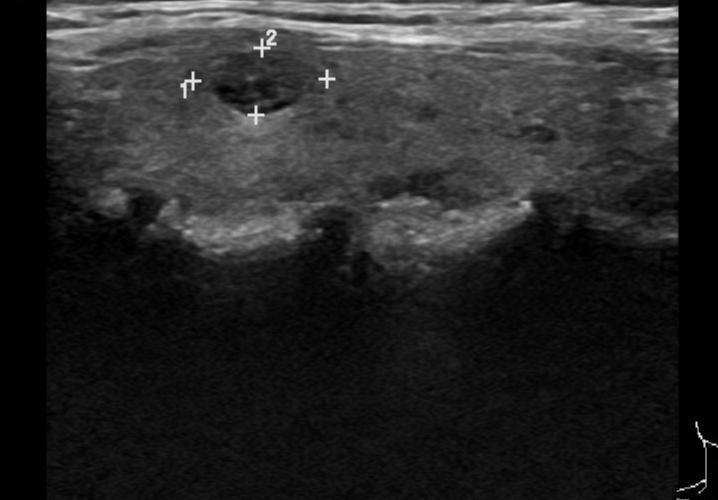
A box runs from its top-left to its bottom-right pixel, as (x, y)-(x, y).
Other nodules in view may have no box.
B-mode thyroid ultrasound.
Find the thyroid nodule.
The nodule is at (203, 39)-(315, 113).
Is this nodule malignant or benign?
Benign on biopsy.